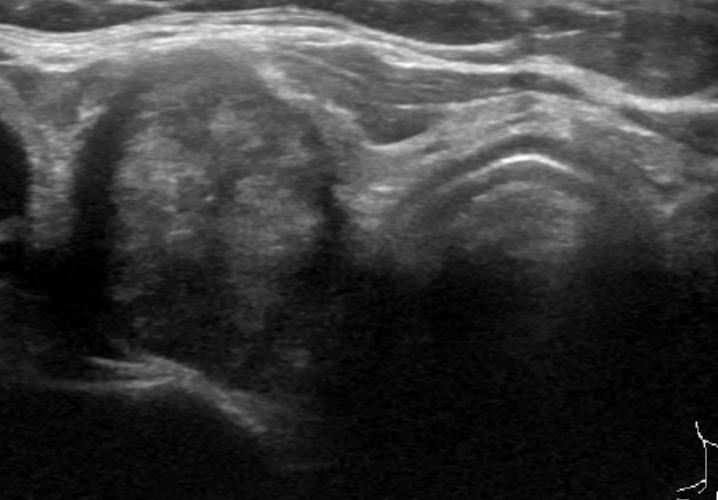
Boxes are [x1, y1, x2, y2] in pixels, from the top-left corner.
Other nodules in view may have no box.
Grey-scale thyroid ultrasound image.
Pathology: malignant
Location: [81, 48, 357, 383]